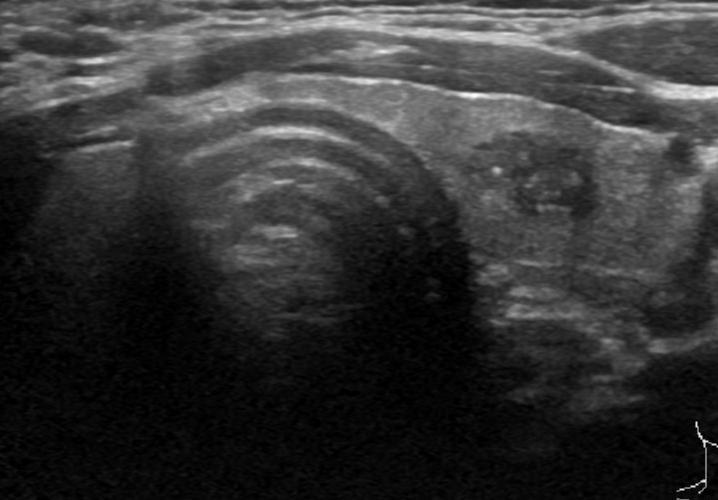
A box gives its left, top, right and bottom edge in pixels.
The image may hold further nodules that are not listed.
Ultrasound of the thyroid gland, two-dimensional grey-scale view.
At [466, 119, 601, 225] there is a thyroid nodule that proved malignant on biopsy.